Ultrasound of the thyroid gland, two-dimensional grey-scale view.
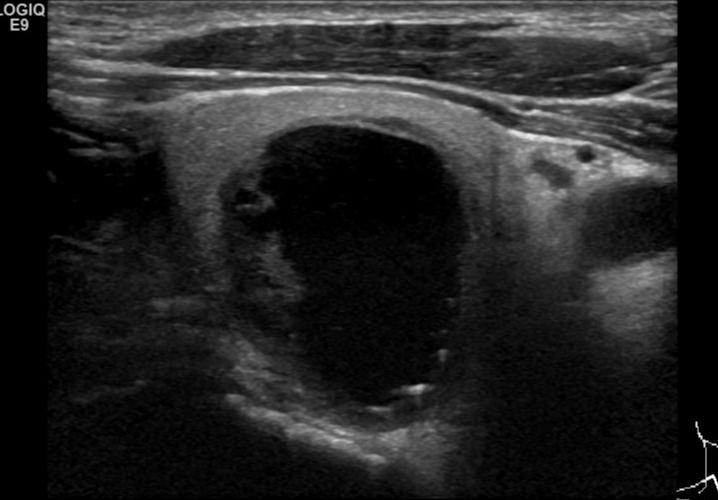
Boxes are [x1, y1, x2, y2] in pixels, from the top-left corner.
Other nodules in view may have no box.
FINDINGS
The nodule is at [199, 105, 492, 438]. Its width is about two fifths of the image's.
BIOPSY
Benign.